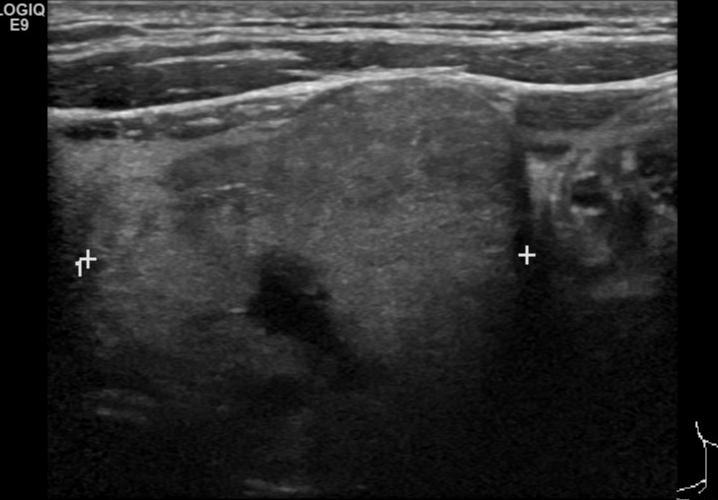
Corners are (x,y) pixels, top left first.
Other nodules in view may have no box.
B-mode ultrasound of the thyroid.
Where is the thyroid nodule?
At (78,83) to (528,395).
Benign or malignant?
Benign.